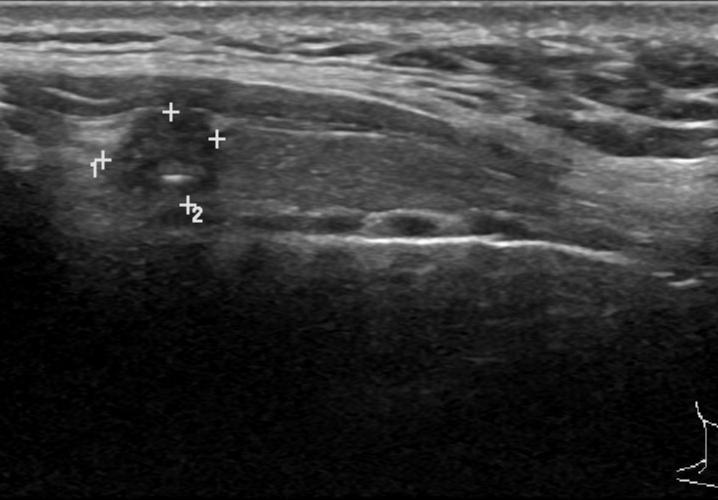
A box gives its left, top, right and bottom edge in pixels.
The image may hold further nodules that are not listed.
This is a B-mode ultrasound image of the thyroid gland.
{"nodules": [{"box": [100, 110, 216, 202]}], "biopsy": "malignant"}